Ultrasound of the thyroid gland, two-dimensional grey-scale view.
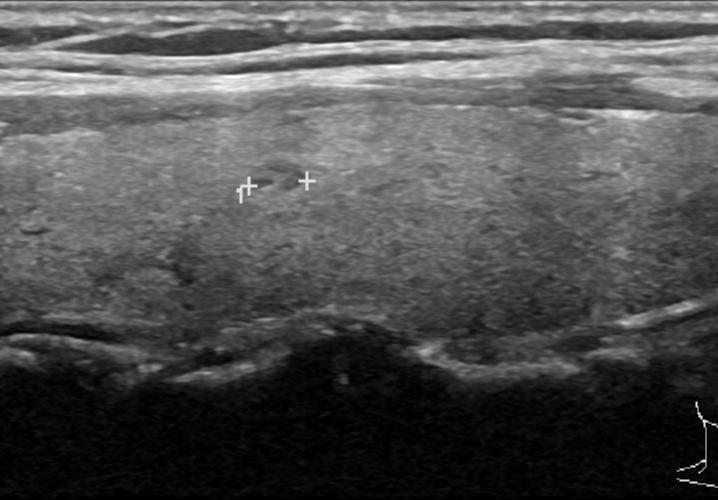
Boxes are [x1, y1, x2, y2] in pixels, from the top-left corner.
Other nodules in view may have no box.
The nodule is at [249, 156, 304, 199]. Benign on biopsy.